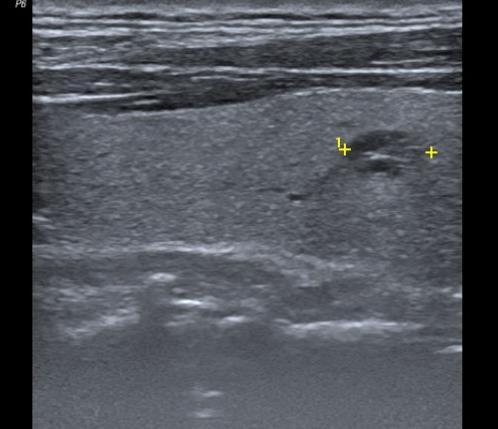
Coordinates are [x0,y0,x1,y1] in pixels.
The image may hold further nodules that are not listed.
B-mode thyroid ultrasound.
There is a thyroid nodule at [342,121,429,185]. It was benign on biopsy.